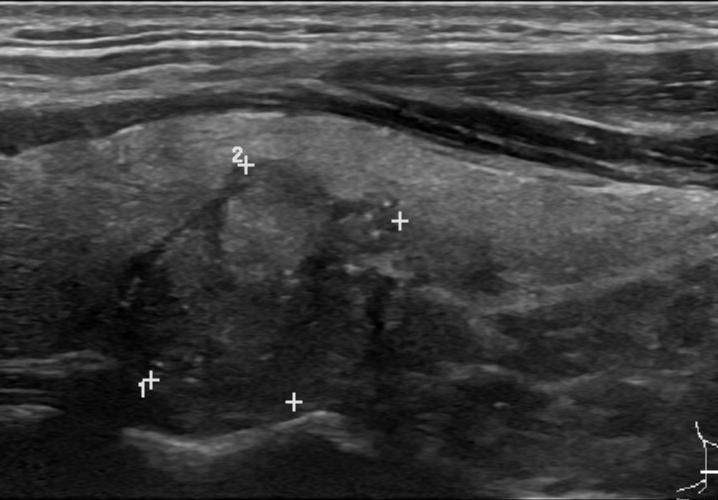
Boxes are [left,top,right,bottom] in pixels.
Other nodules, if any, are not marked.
This is a B-mode ultrasound image of the thyroid gland.
A nodule lies at [158,158,394,399]. Biopsy confirmed a malignant nodule.